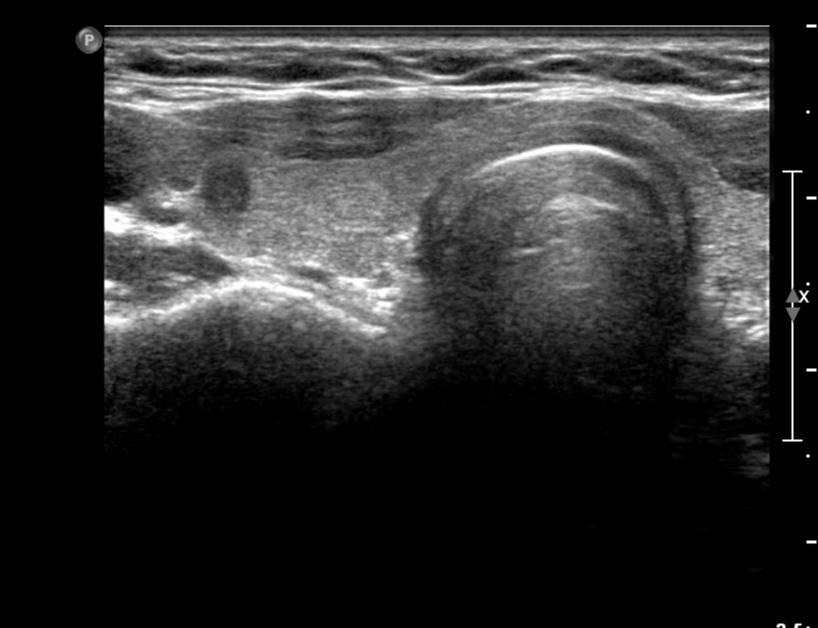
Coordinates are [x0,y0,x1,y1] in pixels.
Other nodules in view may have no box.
Grey-scale thyroid ultrasound image.
FINDINGS
There is a thyroid nodule at [195,149,260,224].
BIOPSY
Malignant nodule.